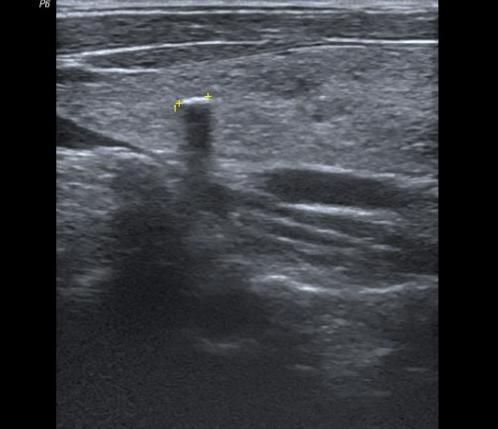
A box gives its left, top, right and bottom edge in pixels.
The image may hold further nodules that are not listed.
B-mode ultrasound of the thyroid.
A nodule lies at [177, 87, 206, 112]. Biopsy showed it to be benign.